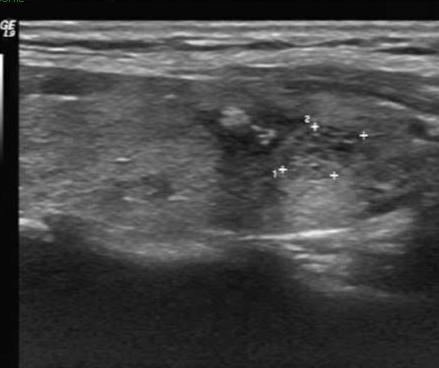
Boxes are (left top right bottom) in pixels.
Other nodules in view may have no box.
Grey-scale thyroid ultrasound image.
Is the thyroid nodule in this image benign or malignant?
Malignant on biopsy.
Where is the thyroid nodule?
(276 119 369 184)